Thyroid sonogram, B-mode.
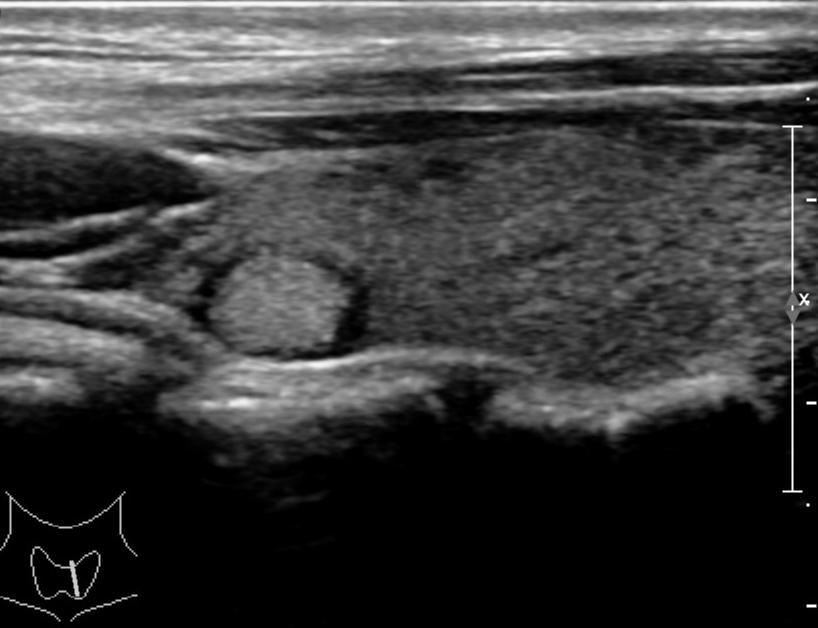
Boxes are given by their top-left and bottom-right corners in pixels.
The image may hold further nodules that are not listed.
The nodule is at (194,237) to (360,360). The biopsy-confirmed diagnosis is benign.